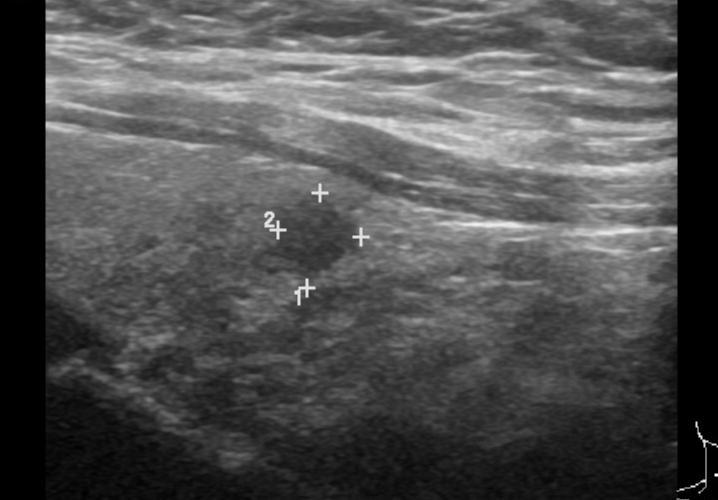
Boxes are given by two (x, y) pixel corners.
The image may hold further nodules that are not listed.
Ultrasound of the thyroid gland, two-dimensional grey-scale view.
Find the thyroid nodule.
(283, 191)-(350, 282)
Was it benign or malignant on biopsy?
Malignant on biopsy.